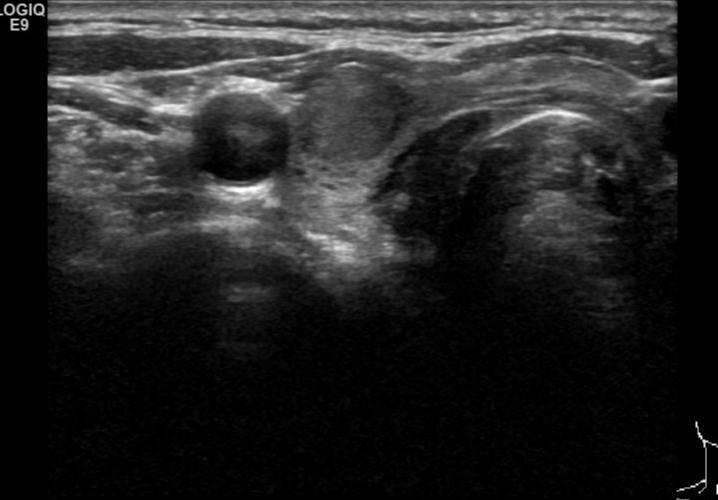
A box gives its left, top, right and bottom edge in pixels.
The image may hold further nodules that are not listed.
B-mode ultrasound of the thyroid.
Location: [287, 58, 422, 172]
Pathology: benign